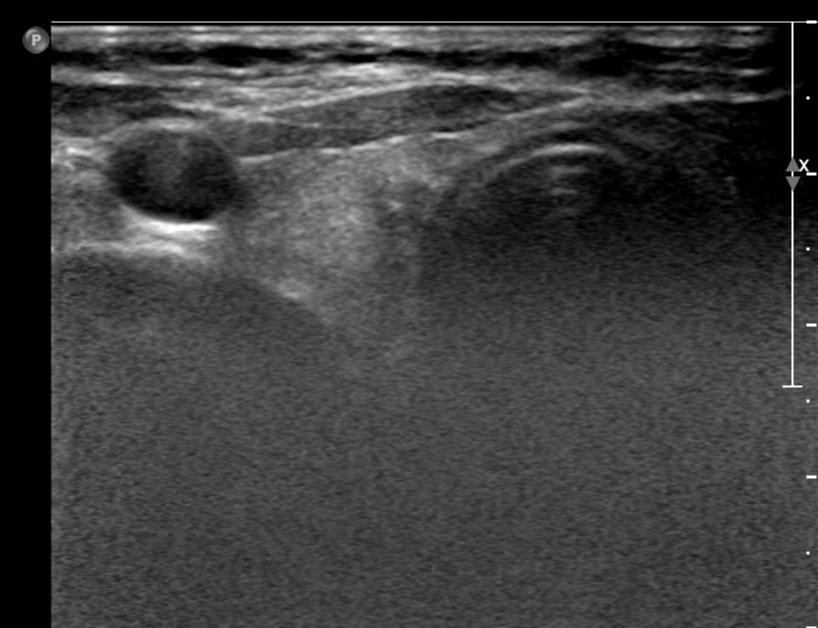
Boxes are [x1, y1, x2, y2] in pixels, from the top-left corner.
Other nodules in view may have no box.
Neck ultrasound showing the thyroid, grey scale.
{"nodules": [{"box": [361, 167, 432, 246]}], "biopsy": "malignant"}